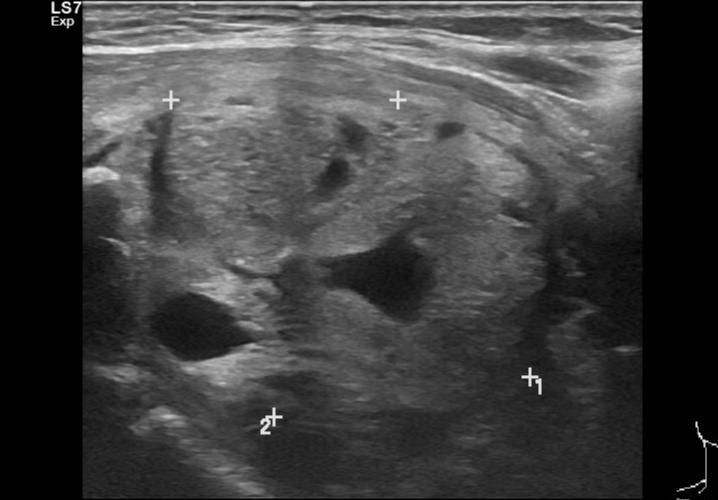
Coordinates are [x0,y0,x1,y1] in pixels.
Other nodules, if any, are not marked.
Ultrasound of the thyroid gland, two-dimensional grey-scale view.
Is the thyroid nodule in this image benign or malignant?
It was benign on biopsy.
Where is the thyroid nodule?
[129,105,522,423]